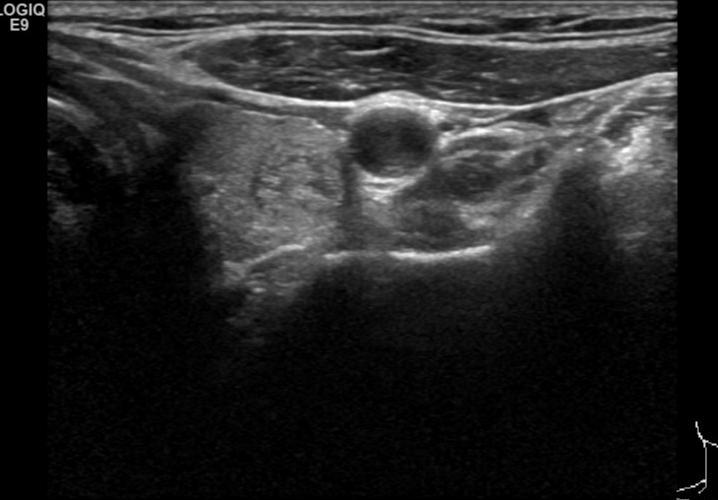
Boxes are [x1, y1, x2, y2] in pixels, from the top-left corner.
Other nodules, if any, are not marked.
Ultrasound of the thyroid gland, two-dimensional grey-scale view.
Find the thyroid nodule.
At [239, 122, 353, 224].
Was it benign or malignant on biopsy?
It was benign on biopsy.